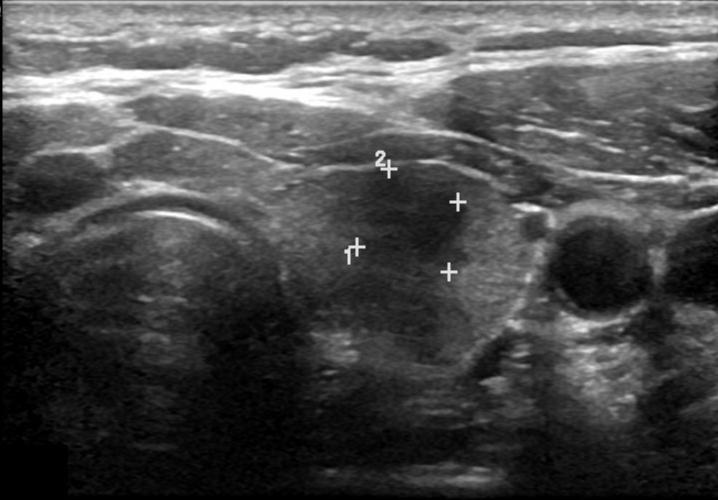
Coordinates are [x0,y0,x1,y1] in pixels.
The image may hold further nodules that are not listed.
Still image from a thyroid ultrasound examination.
nodule box: [353,167,466,264]
biopsy: malignant